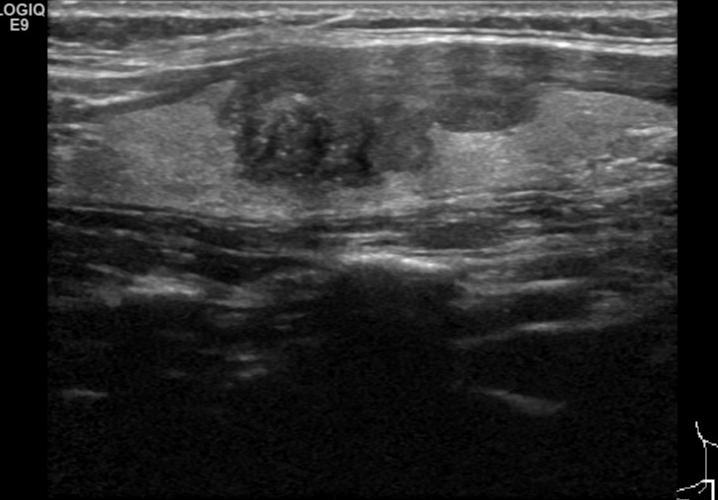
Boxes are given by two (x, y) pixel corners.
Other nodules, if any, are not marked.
Thyroid sonogram, B-mode.
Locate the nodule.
At (216, 46)-(543, 205).
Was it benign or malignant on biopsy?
Malignant on biopsy.